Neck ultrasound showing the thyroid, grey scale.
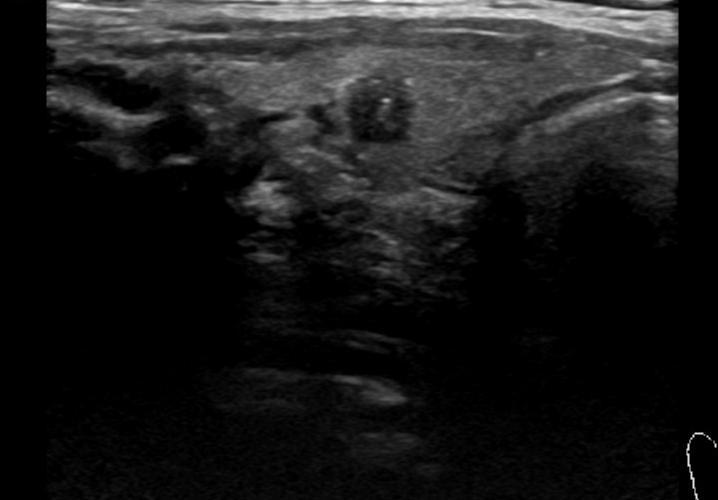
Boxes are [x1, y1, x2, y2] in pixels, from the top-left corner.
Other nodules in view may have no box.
Biopsy-proven malignant nodule at [337, 59, 424, 150].